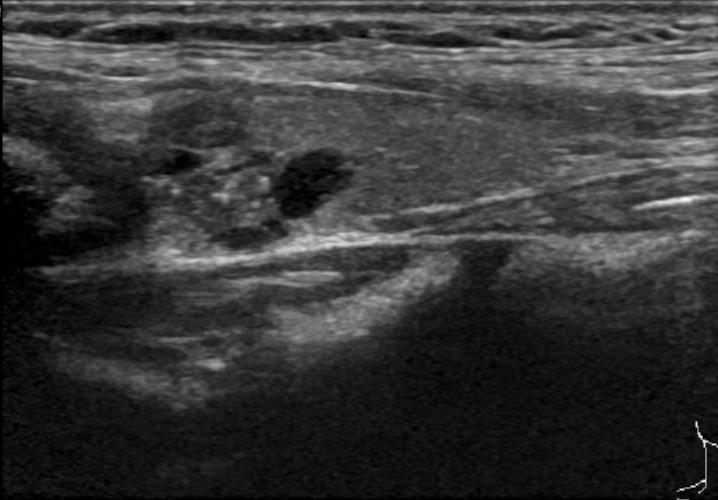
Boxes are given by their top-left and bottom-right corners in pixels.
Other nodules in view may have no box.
B-mode ultrasound of the thyroid.
nodule box: (148,133) to (360,251)
biopsy: malignant